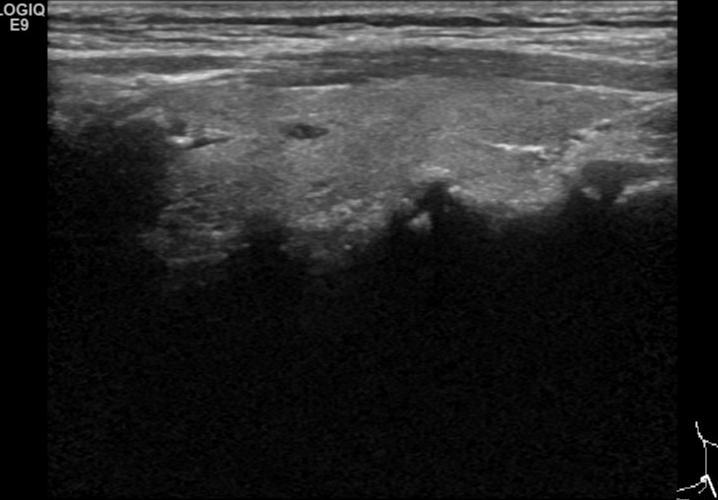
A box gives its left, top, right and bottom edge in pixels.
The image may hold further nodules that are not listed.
Still image from a thyroid ultrasound examination.
Location: [272, 114, 341, 152]
Pathology: benign